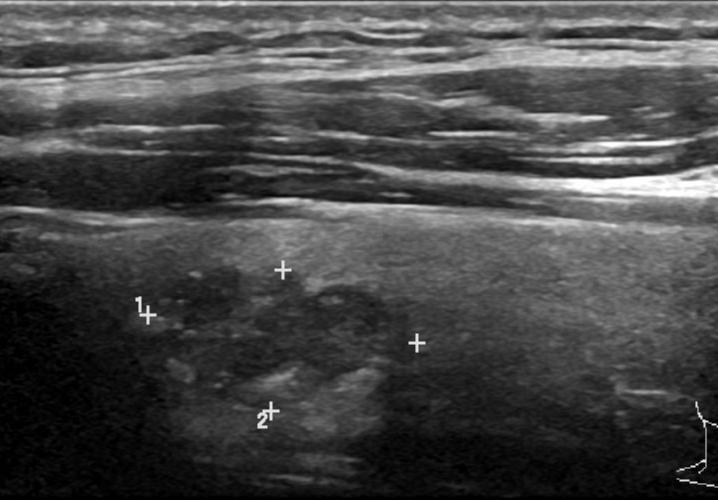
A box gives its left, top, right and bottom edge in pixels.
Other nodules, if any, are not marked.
This is a B-mode ultrasound image of the thyroid gland.
Pathology: malignant
Location: [146, 264, 401, 400]